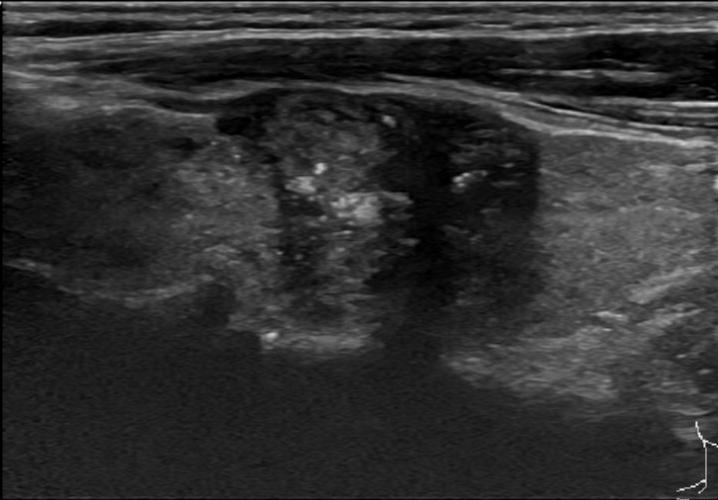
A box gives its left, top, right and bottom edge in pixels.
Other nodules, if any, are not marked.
B-mode ultrasound of the thyroid.
The nodule is at [203, 79, 546, 326]. Malignant on biopsy.